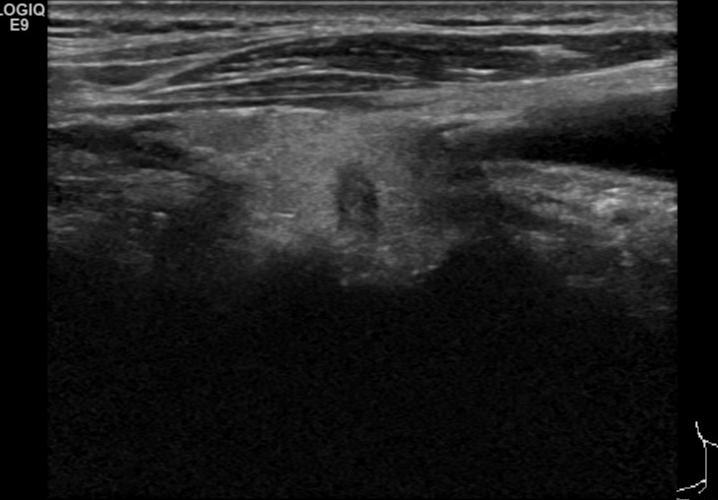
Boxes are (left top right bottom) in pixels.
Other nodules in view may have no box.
B-mode ultrasound of the thyroid.
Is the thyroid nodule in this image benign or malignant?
Malignant.
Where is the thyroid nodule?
The nodule is at (316 155 389 247).